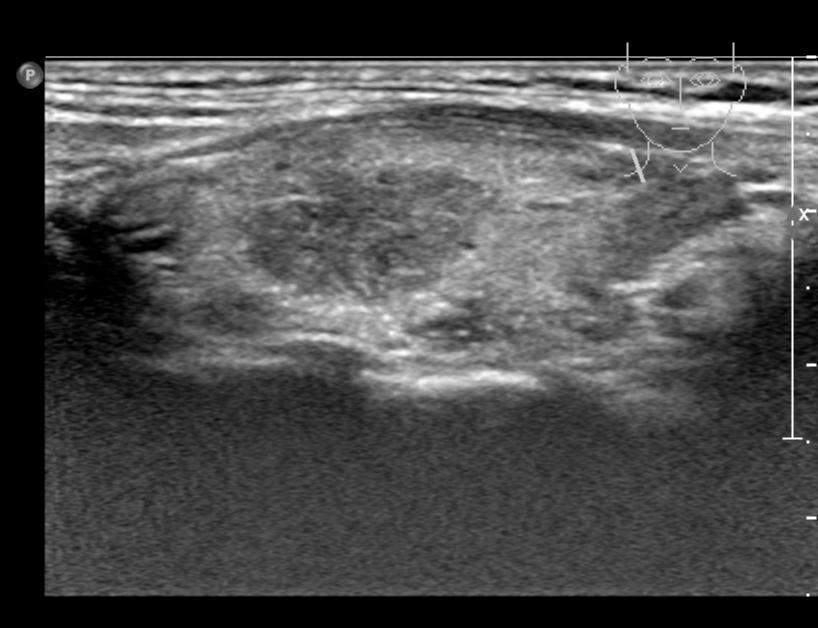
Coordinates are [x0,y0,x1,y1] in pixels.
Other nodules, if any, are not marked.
B-mode ultrasound of the thyroid.
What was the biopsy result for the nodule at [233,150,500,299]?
It was malignant on biopsy.